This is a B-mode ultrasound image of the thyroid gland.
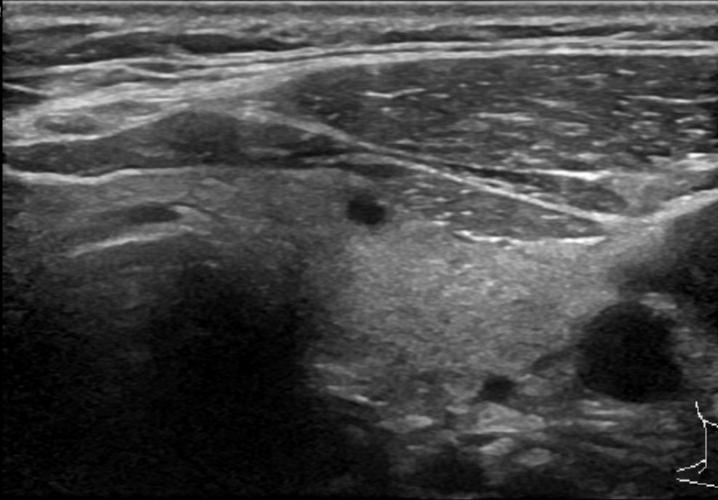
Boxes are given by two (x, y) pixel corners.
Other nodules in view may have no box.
A thyroid nodule is seen at (337, 189)-(395, 236). It spans less than a tenth of the image width. The biopsy-confirmed diagnosis is benign.